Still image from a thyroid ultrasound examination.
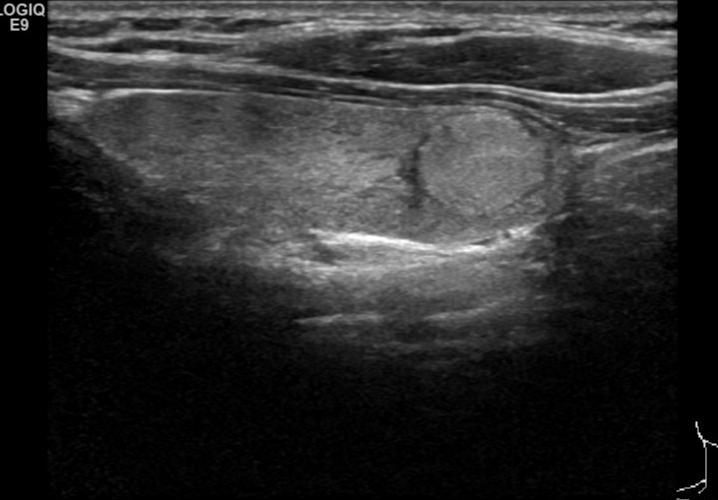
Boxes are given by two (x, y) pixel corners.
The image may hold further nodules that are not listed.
Location: (393, 97)-(566, 234)
Pathology: benign